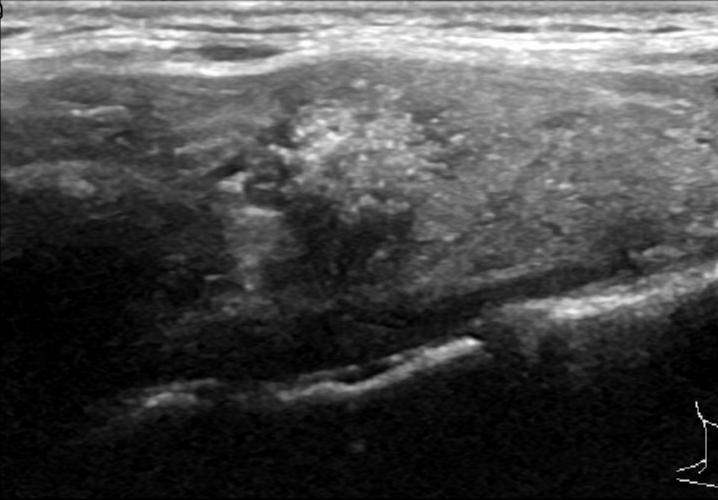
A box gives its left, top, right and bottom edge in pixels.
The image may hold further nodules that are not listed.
Grey-scale thyroid ultrasound image.
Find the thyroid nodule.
The nodule is at [253, 65, 481, 250].
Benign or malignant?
It was malignant on biopsy.